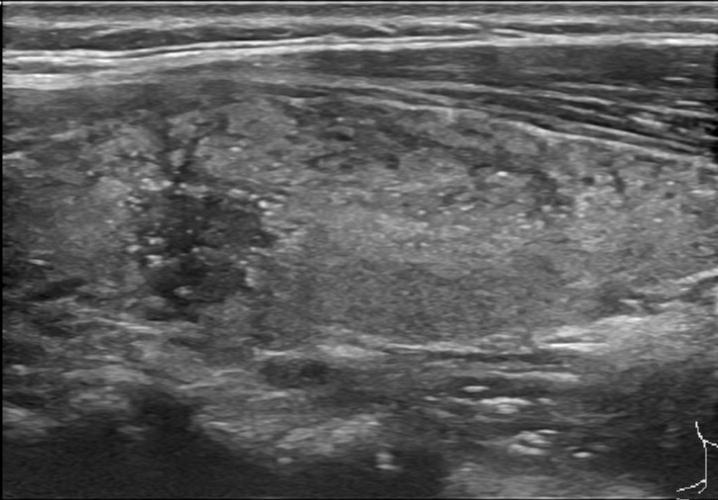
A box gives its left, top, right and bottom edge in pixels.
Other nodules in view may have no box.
Thyroid sonogram, B-mode.
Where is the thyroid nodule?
The nodule is at [110, 168, 292, 324].
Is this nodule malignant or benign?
Malignant.